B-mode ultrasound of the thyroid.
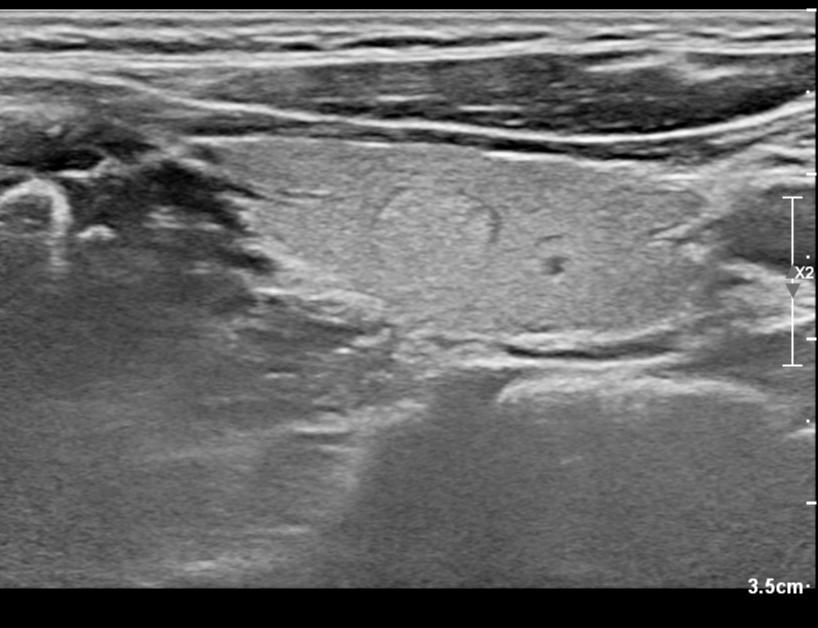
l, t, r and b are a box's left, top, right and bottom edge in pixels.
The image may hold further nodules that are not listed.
biopsy: benign
nodule box: (l=365, t=176, r=510, b=284)